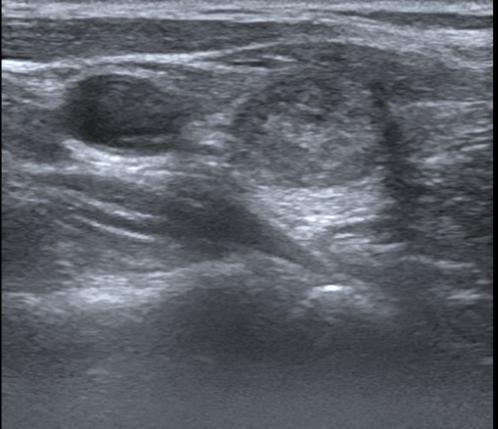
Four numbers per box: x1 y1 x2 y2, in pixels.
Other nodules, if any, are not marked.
Thyroid sonogram, B-mode.
A thyroid nodule occupies (231 57 410 198). It was malignant on biopsy.